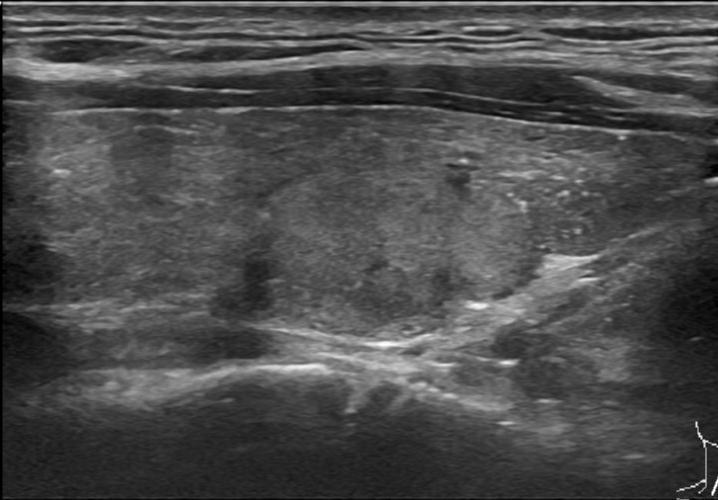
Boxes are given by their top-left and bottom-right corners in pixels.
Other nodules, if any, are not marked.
Still image from a thyroid ultrasound examination.
Biopsy-proven benign nodule at (243,139) to (550,328).